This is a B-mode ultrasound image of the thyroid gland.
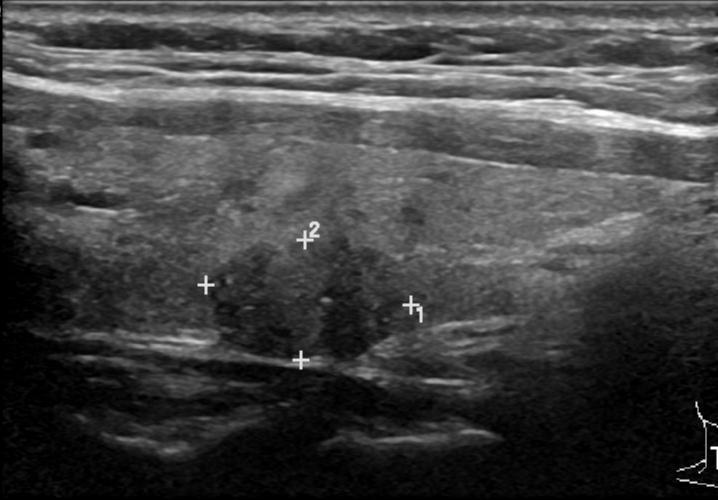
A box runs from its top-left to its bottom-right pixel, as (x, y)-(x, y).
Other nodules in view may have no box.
Ultrasound: Thyroid nodule at (212, 228)-(408, 355).
Biopsy: Malignant.